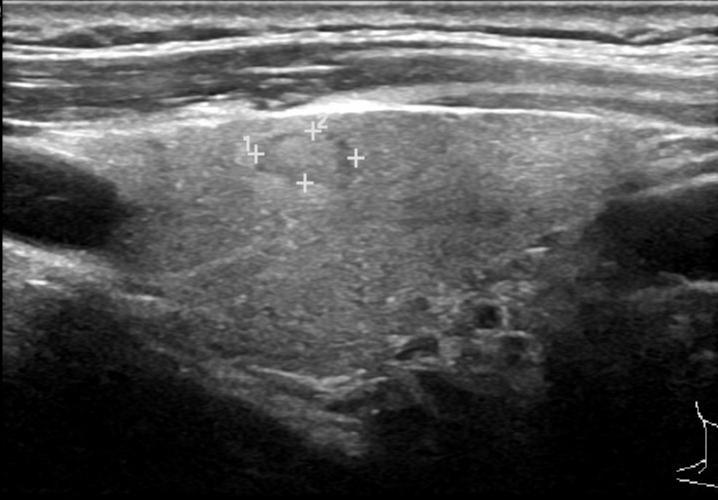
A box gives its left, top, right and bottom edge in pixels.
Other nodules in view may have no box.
Ultrasound of the thyroid gland, two-dimensional grey-scale view.
{"nodules": [{"box": [257, 126, 360, 190]}], "biopsy": "benign"}